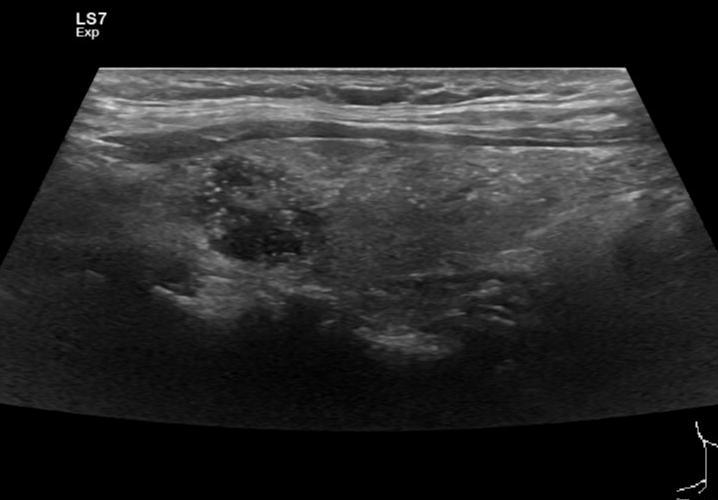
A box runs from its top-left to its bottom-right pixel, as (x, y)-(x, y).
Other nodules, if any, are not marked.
Still image from a thyroid ultrasound examination.
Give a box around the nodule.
At (188, 148)-(326, 267).
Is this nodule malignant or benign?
Biopsy showed a malignant nodule.